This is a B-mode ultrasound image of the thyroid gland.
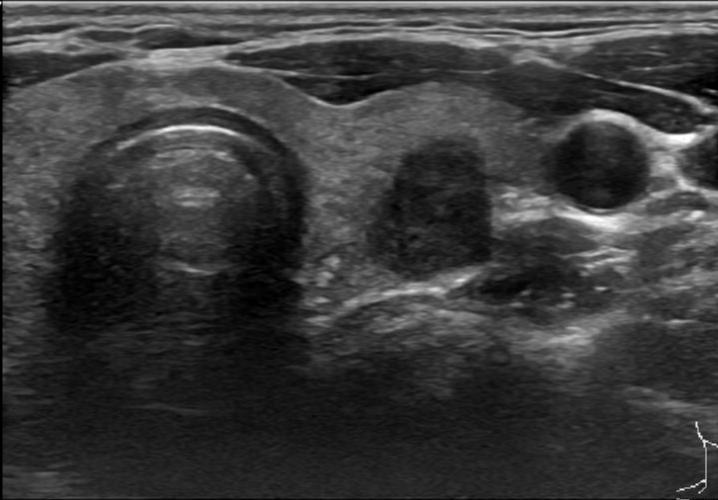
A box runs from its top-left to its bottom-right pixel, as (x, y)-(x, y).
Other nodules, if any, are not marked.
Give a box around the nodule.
(361, 122)-(502, 295)
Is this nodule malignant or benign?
It was malignant on biopsy.